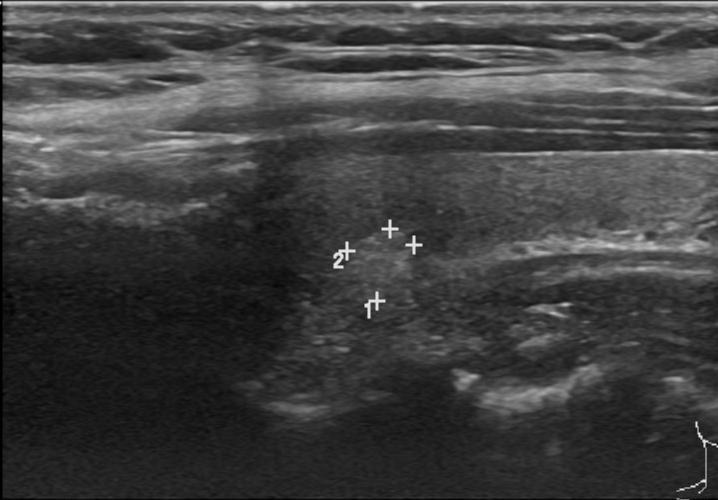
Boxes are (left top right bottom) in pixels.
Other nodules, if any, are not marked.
Neck ultrasound showing the thyroid, grey scale.
FINDINGS
The nodule is at (342 223 417 311).
BIOPSY
Benign.